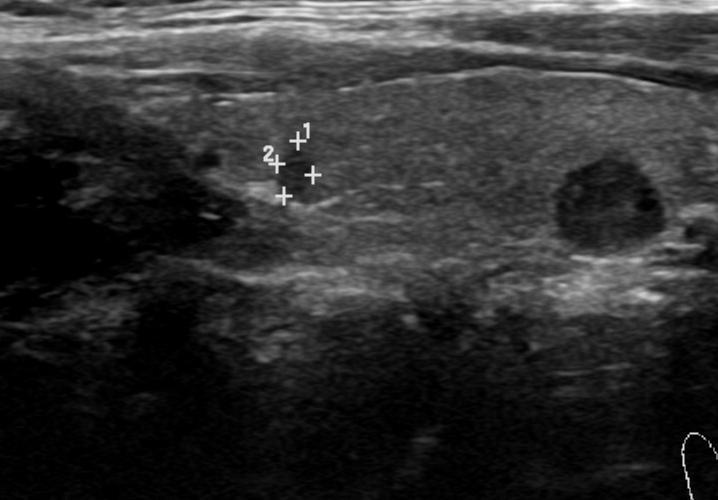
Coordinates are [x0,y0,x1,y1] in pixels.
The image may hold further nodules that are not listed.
Grey-scale thyroid ultrasound image.
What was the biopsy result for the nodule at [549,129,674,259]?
It was malignant on biopsy.